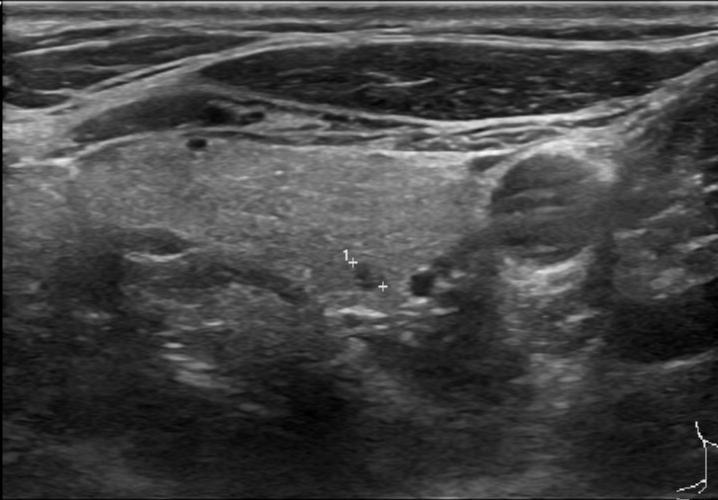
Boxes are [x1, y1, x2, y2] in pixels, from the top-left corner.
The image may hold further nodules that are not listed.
B-mode thyroid ultrasound.
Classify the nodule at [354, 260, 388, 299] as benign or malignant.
Benign on biopsy.